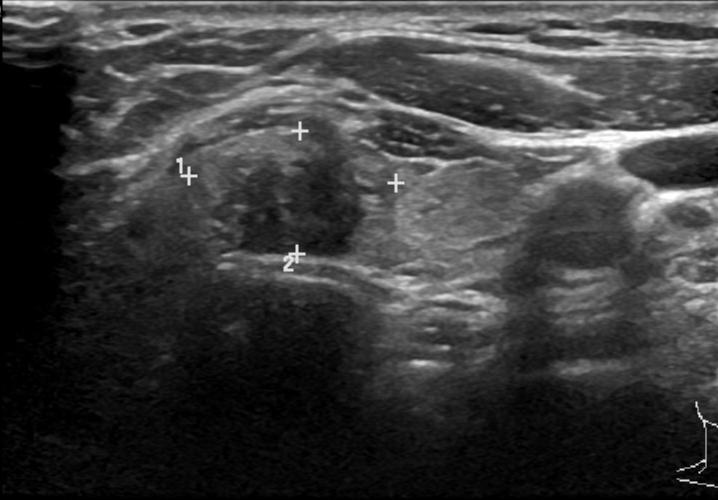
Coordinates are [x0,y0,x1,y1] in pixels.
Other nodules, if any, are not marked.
B-mode ultrasound of the thyroid.
{"nodules": [{"box": [192,127,374,258]}], "biopsy": "benign"}